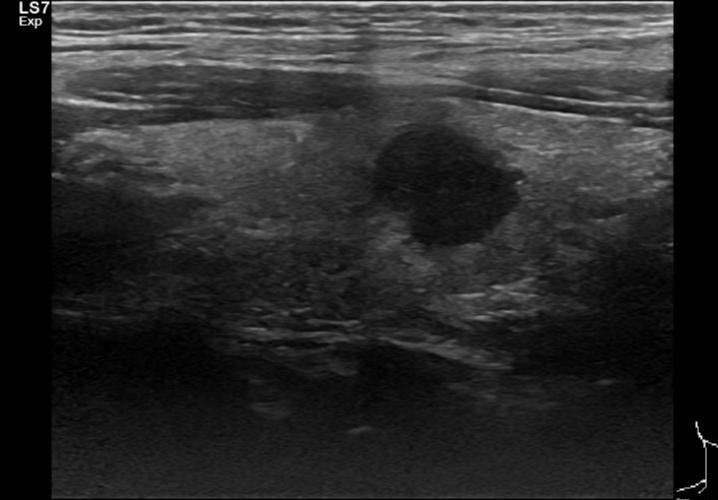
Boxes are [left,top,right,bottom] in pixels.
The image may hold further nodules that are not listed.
B-mode thyroid ultrasound.
Thyroid nodule at [361,114,530,256]. The biopsy-confirmed diagnosis is malignant.